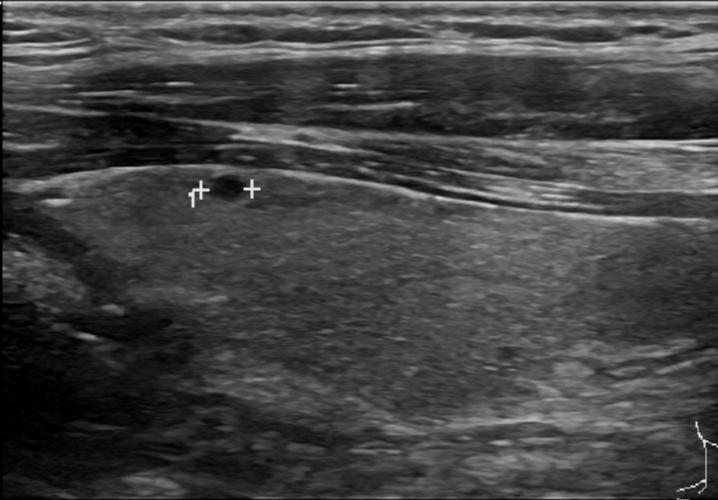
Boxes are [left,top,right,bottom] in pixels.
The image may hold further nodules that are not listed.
Still image from a thyroid ultrasound examination.
There is a thyroid nodule at [207,171,244,208]. It was benign on biopsy.